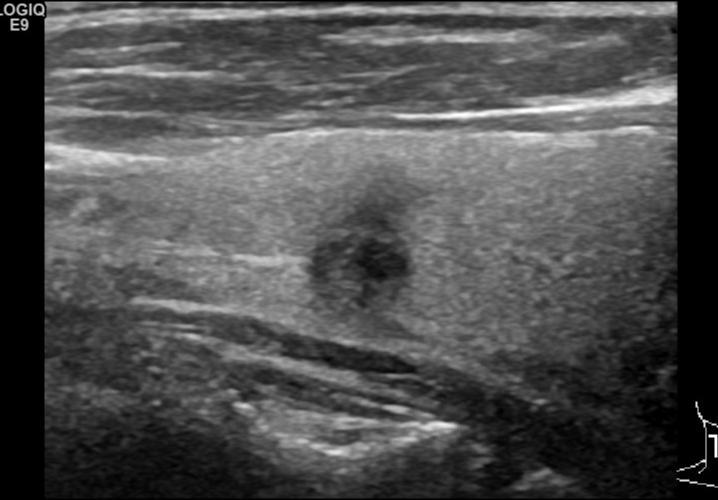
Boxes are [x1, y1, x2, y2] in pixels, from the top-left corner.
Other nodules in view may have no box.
Thyroid sonogram, B-mode.
A thyroid nodule occupies [304, 210, 416, 319]. Biopsy showed it to be malignant.